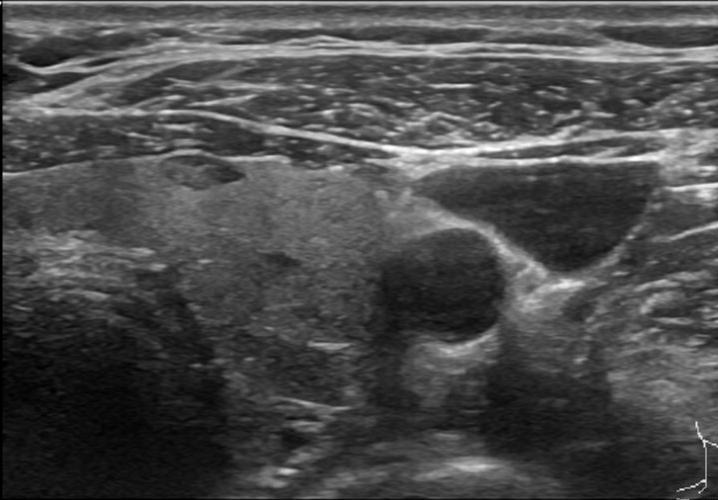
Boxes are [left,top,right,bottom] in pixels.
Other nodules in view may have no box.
B-mode thyroid ultrasound.
Ultrasound: A thyroid nodule is seen at [155,148,252,202]. Its width is about an eighth of the image's.
Biopsy: Benign.